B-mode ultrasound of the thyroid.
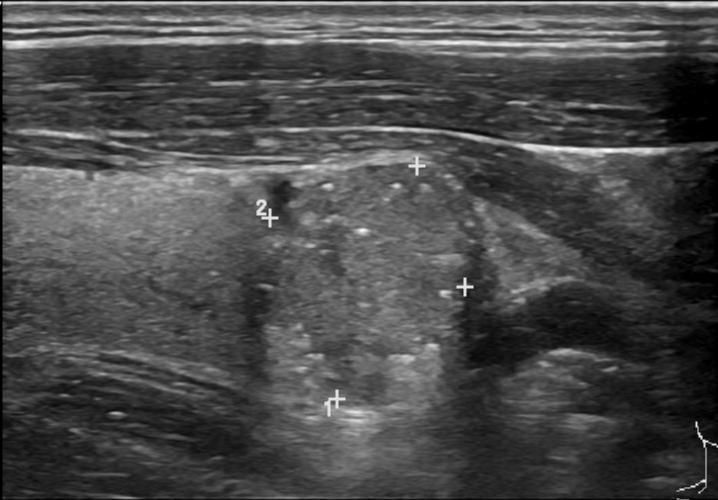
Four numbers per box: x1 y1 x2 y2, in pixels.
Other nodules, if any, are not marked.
nodule box: (277 162 488 394)
biopsy: malignant